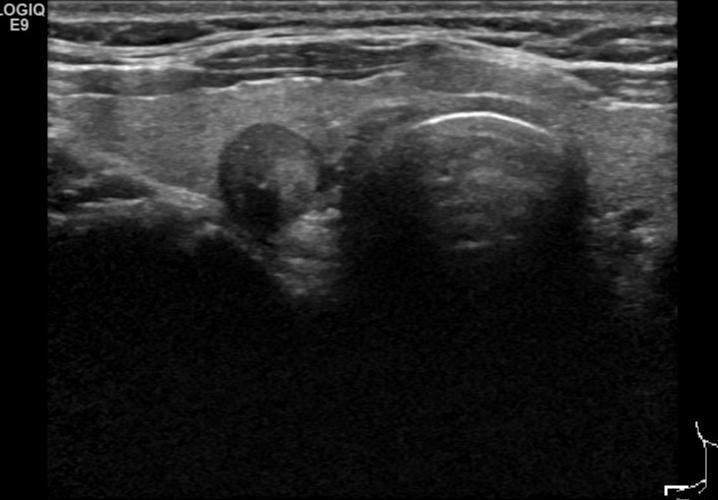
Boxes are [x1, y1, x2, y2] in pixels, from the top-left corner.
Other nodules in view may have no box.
Thyroid sonogram, B-mode.
Nodule: [212, 114, 329, 253]
Biopsy result: malignant